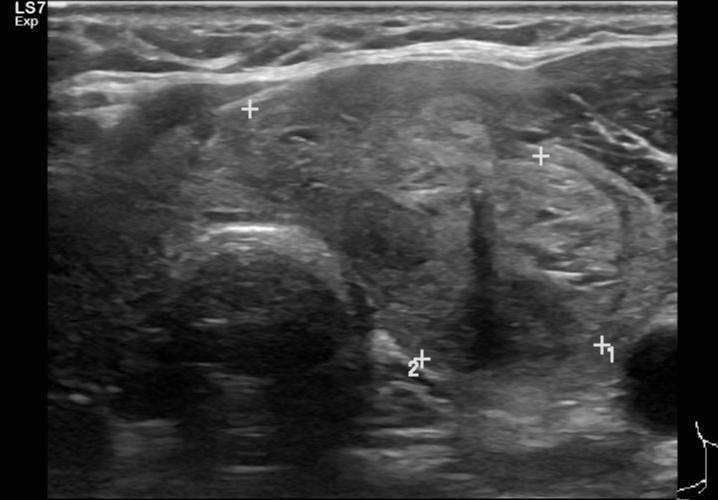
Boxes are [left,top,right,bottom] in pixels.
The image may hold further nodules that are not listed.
Still image from a thyroid ultrasound examination.
A thyroid nodule is seen at [332,140,631,374]. The biopsy-confirmed diagnosis is benign.